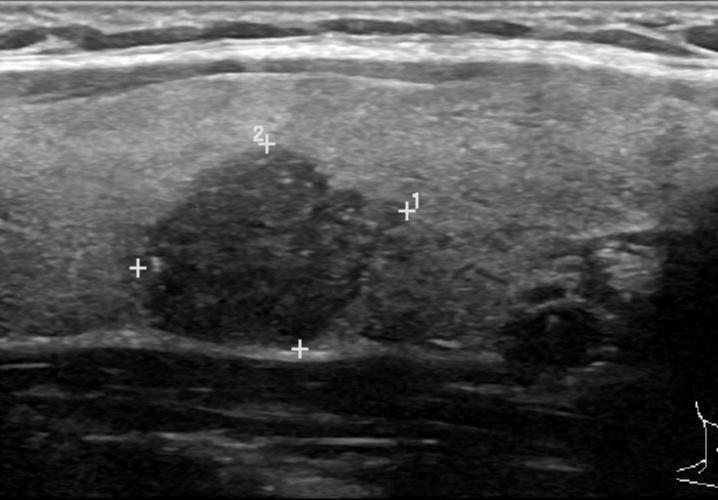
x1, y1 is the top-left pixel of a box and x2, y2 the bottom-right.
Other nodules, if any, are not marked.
Still image from a thyroid ultrasound examination.
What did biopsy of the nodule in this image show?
Malignant.
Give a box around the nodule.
The nodule is at (x1=118 y1=135 x2=393 y2=349).